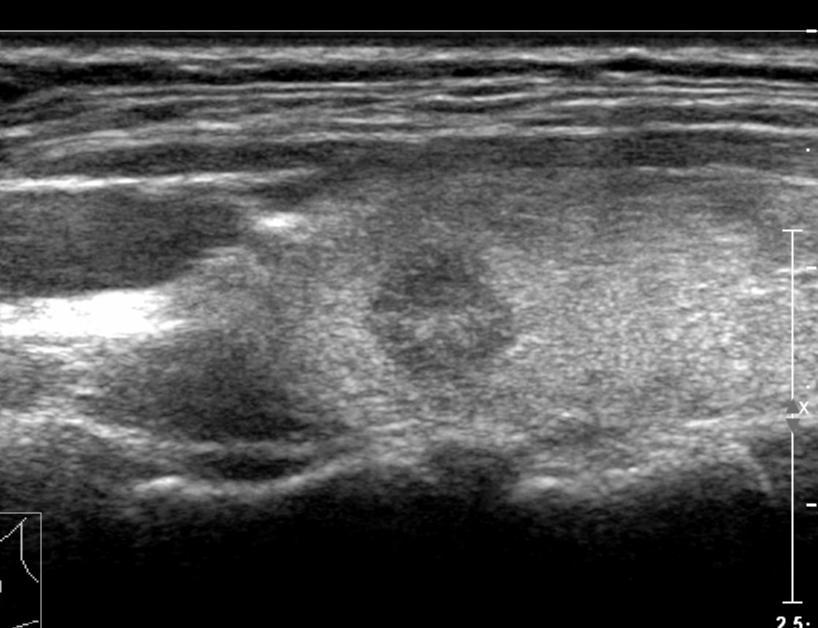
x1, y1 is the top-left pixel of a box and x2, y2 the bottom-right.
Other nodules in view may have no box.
This is a B-mode ultrasound image of the thyroid gland.
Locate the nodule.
(x1=362 y1=236 x2=529 y2=401)
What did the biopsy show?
Biopsy showed a malignant nodule.